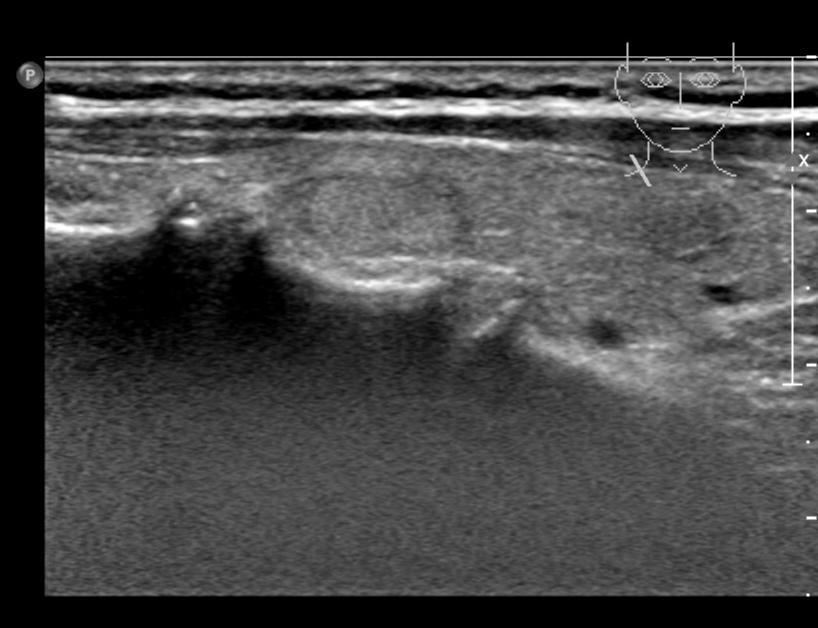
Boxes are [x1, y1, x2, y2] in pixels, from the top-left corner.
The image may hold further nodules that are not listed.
Grey-scale thyroid ultrasound image.
Ultrasound: A nodule lies at [290, 161, 482, 282].
Biopsy: Benign.